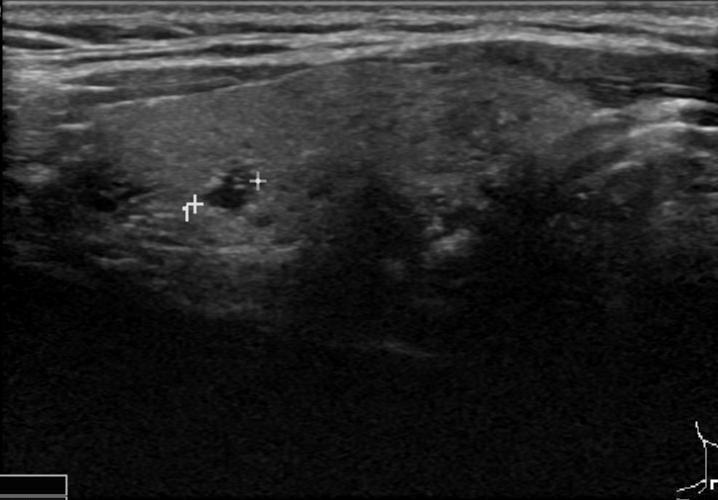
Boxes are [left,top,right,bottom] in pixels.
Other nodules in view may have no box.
B-mode thyroid ultrasound.
A thyroid nodule occupies [202,172,255,218]. It spans less than a tenth of the image width. The biopsy-confirmed diagnosis is benign.